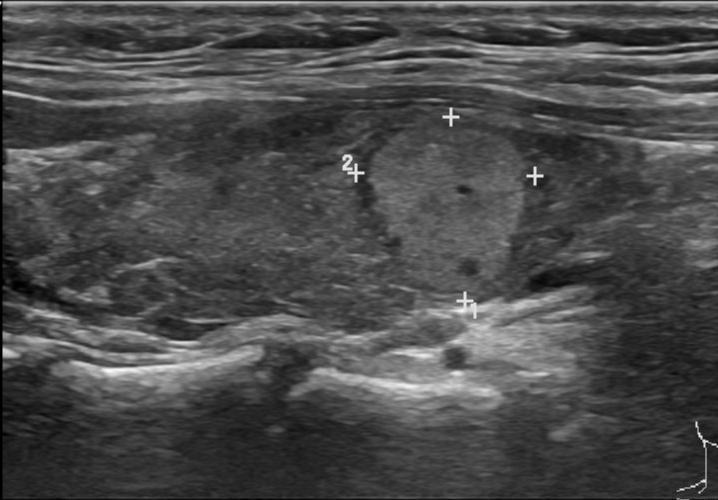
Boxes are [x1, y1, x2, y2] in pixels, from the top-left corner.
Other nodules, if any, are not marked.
Grey-scale thyroid ultrasound image.
Finding: A nodule lies at [354, 117, 530, 294].
Outcome: Benign.